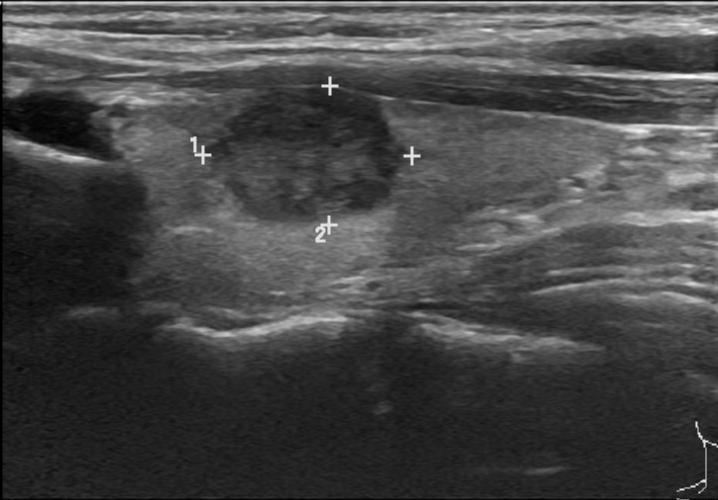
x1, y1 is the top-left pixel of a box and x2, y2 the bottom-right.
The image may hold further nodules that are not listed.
Neck ultrasound showing the thyroid, grey scale.
A malignant thyroid nodule, confirmed by biopsy, at (x1=204 y1=90 x2=410 y2=229).